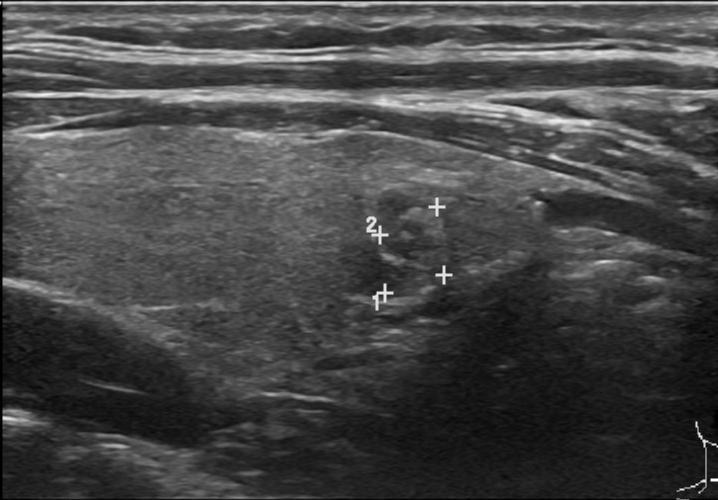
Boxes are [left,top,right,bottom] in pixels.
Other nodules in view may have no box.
B-mode thyroid ultrasound.
{"nodules": [{"box": [376,191,450,299]}], "biopsy": "malignant"}